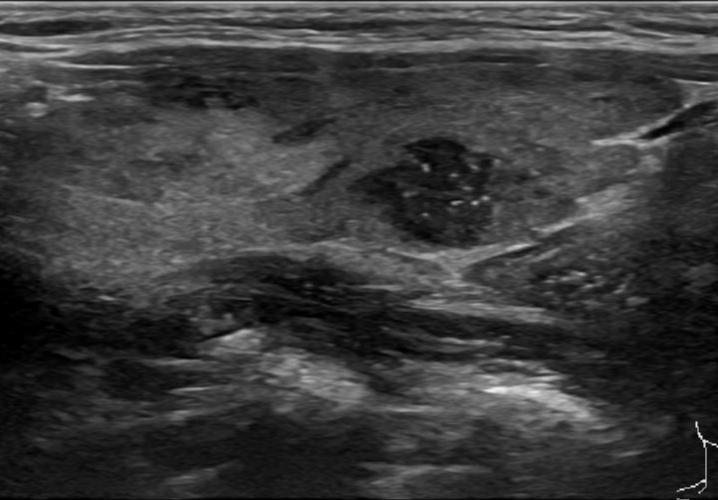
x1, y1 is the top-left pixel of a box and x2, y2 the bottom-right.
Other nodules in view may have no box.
Grey-scale thyroid ultrasound image.
FINDINGS
Thyroid nodule at (x1=353 y1=134 x2=522 y2=251).
BIOPSY
Malignant nodule.